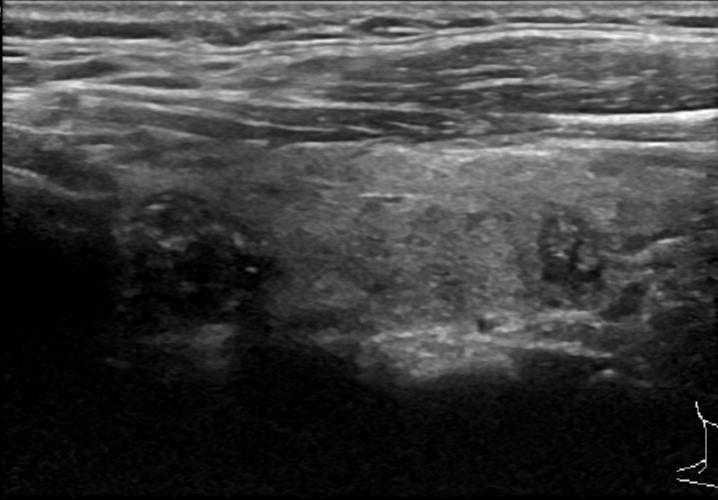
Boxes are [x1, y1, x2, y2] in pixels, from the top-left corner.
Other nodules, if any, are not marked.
B-mode ultrasound of the thyroid.
FINDINGS
Thyroid nodule at [522, 193, 607, 295]. Its width is about an eighth of the image's.
BIOPSY
Malignant.